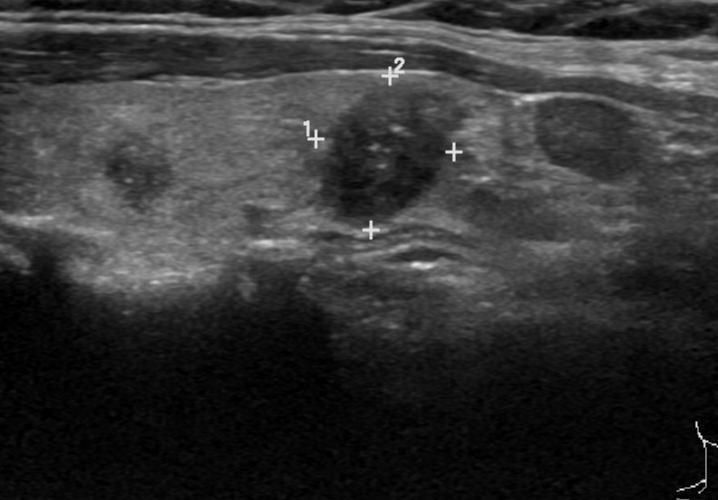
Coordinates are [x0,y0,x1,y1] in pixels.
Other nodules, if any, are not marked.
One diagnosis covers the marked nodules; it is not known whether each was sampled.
Grey-scale thyroid ultrasound image.
Recorded diagnosis: malignant (for the image as a whole)
Nodule 1: [100,126,173,212]
Nodule 2: [320,78,449,224]